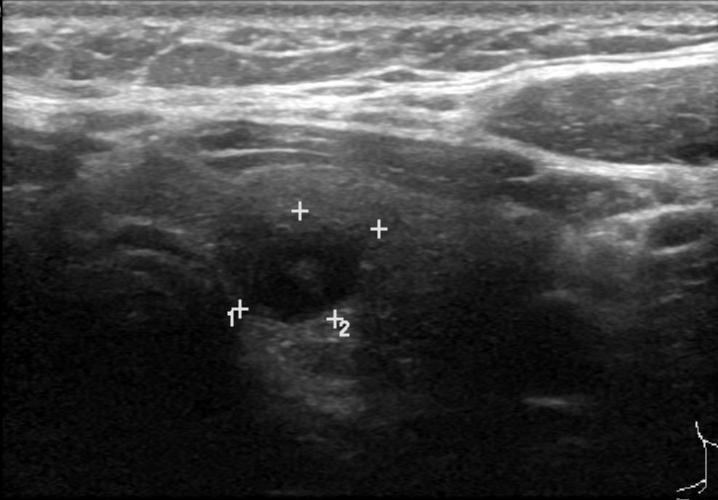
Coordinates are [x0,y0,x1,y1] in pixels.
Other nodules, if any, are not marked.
Grey-scale thyroid ultrasound image.
FINDINGS
Thyroid nodule at [211,202,366,320]. Its width is about a fifth of the image's.
BIOPSY
Malignant nodule.